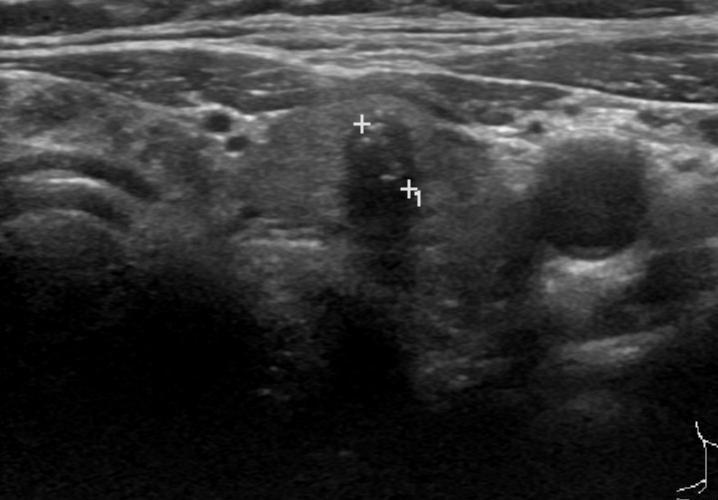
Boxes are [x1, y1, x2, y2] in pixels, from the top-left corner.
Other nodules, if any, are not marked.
Ultrasound of the thyroid gland, two-dimensional grey-scale view.
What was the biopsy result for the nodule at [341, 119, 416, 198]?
Biopsy showed a malignant nodule.